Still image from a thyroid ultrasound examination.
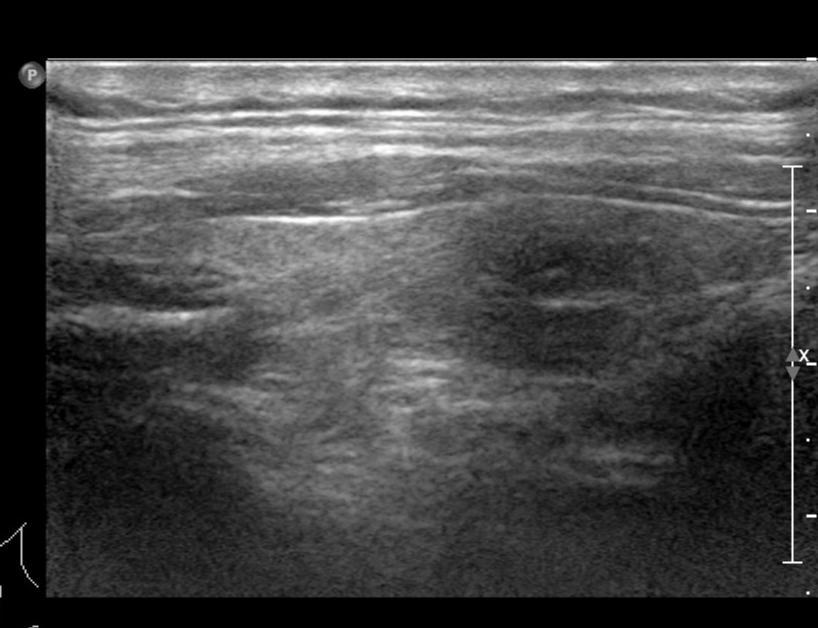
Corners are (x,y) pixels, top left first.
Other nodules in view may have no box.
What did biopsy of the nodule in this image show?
It was malignant on biopsy.
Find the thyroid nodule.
At (499,228) to (590,301).